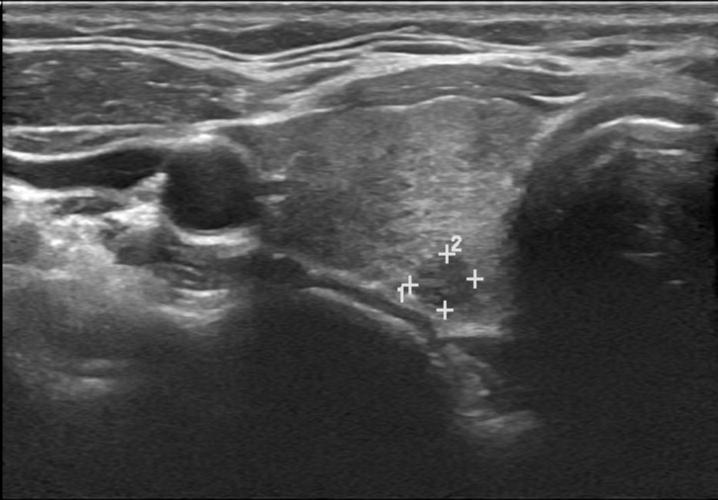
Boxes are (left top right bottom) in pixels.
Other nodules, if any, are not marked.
B-mode thyroid ultrasound.
Nodule: (412 251 478 314)
Biopsy result: malignant